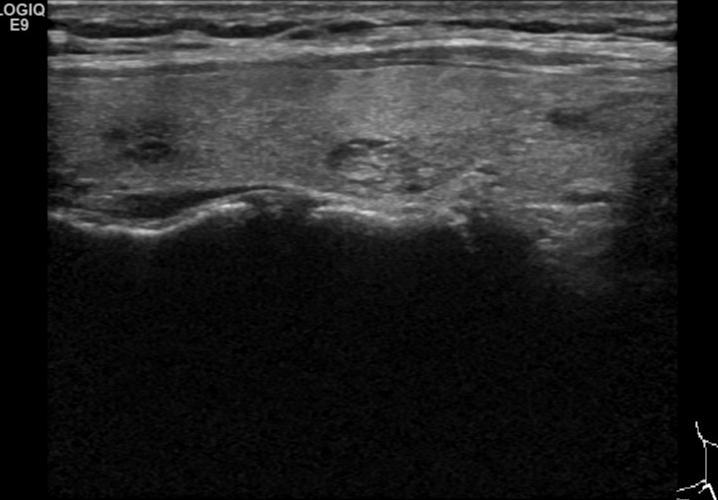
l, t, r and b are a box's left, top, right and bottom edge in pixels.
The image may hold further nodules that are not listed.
Ultrasound of the thyroid gland, two-dimensional grey-scale view.
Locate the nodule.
At (l=324, t=127, r=461, b=200).
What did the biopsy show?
Benign.